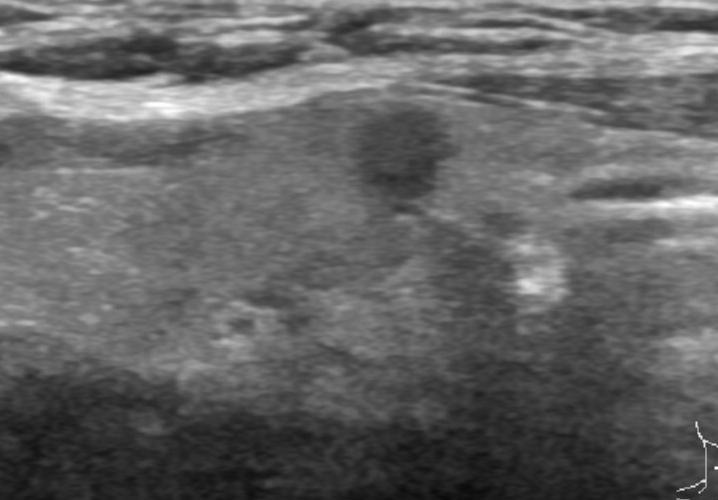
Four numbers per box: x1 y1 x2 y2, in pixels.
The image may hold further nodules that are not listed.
B-mode ultrasound of the thyroid.
The nodule is at (344 87 460 196). Malignant on biopsy.